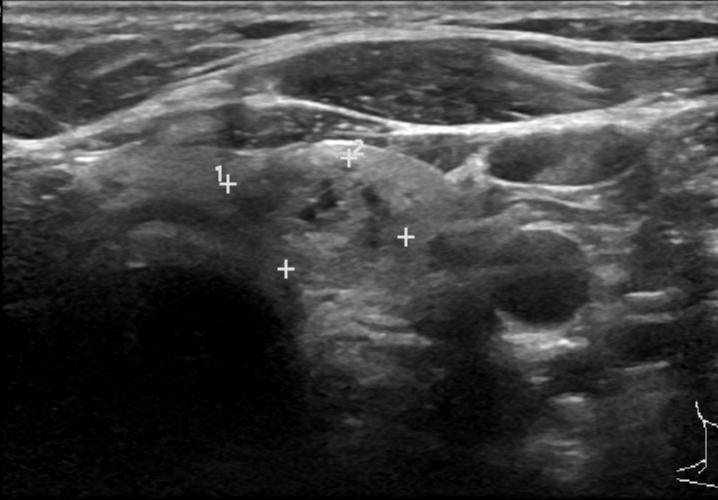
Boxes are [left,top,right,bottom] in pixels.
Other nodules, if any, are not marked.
B-mode thyroid ultrasound.
A thyroid nodule occupies [234,152,392,264]. Benign on biopsy.